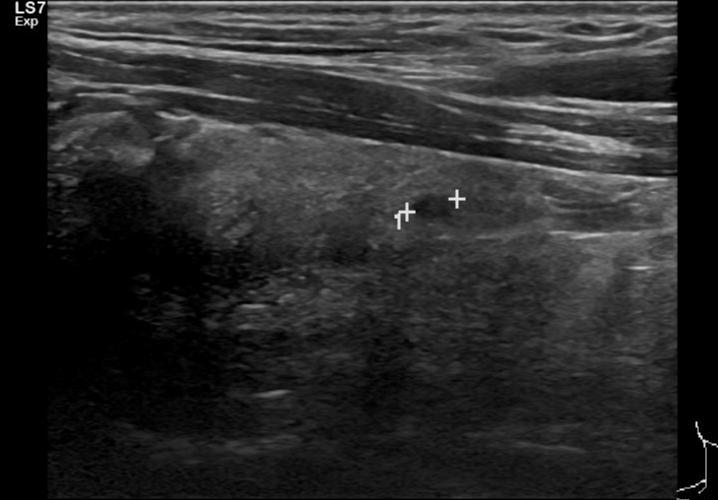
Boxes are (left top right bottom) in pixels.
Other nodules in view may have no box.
Neck ultrasound showing the thyroid, grey scale.
At (409 184 453 231) there is a thyroid nodule that proved benign on biopsy.